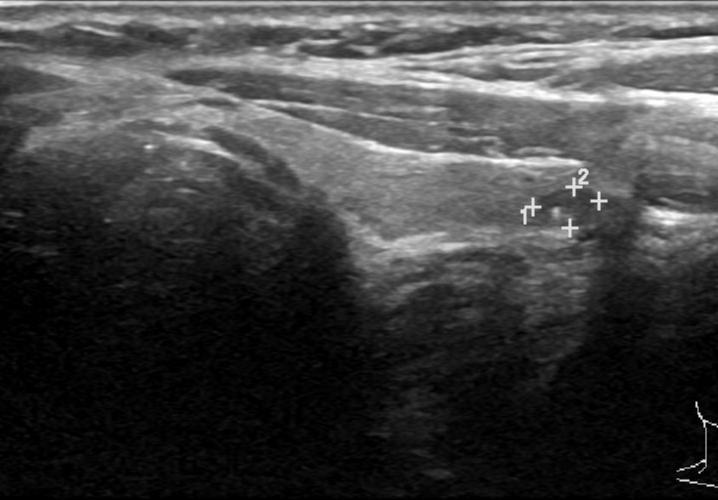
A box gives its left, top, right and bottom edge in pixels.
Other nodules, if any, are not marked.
This is a B-mode ultrasound image of the thyroid gland.
Ultrasound: The nodule is at [532, 184, 599, 228].
Biopsy: Benign nodule.